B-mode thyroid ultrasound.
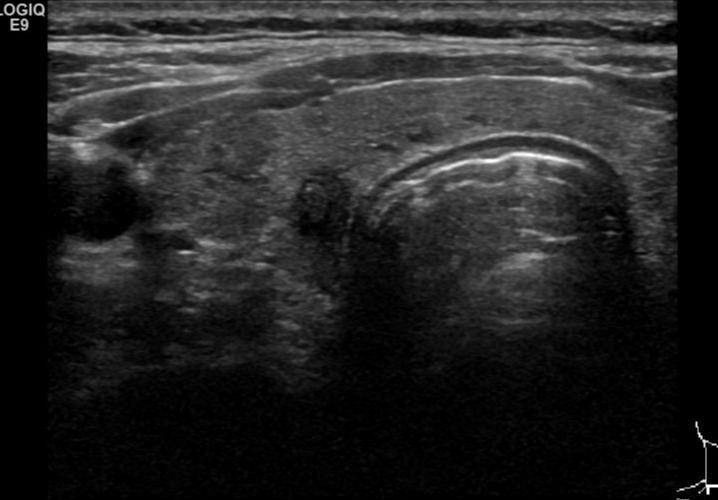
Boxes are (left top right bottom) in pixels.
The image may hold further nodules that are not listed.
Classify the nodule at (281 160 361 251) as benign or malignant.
It was malignant on biopsy.